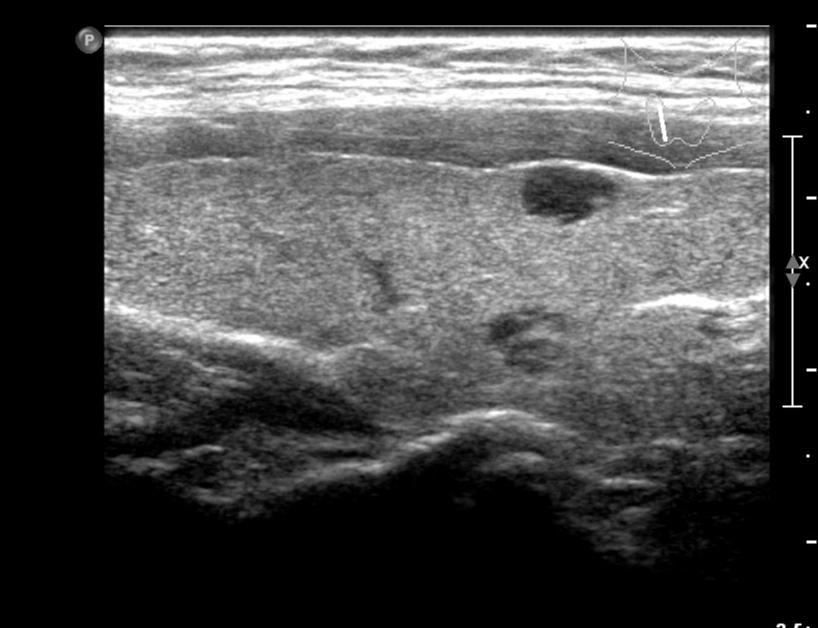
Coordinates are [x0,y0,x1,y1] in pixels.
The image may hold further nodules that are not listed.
Thyroid sonogram, B-mode.
{"nodules": [{"box": [514,154,628,234]}], "biopsy": "benign"}